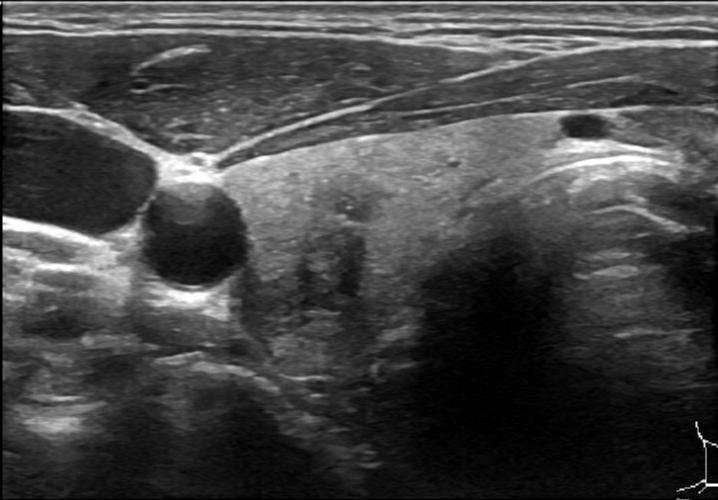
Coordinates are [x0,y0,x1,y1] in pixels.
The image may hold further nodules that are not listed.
Still image from a thyroid ultrasound examination.
biopsy: malignant
nodule box: [295,215,370,324]